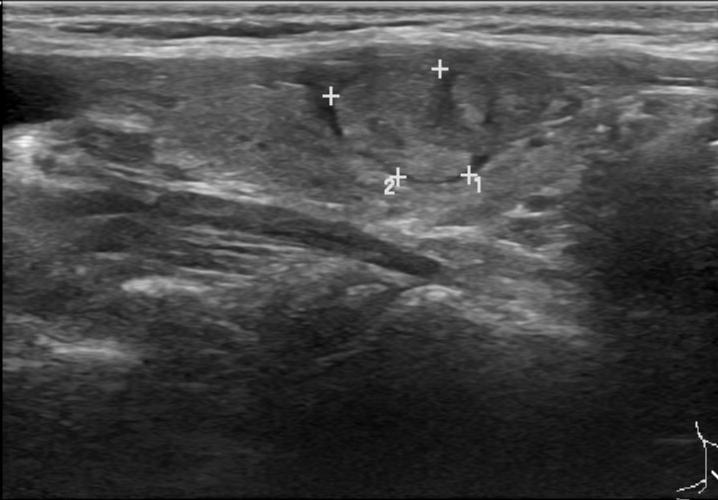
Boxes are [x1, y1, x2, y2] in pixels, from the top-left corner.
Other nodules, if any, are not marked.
Still image from a thyroid ultrasound examination.
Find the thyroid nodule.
The nodule is at [327, 60, 510, 187].
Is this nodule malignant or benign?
It was benign on biopsy.